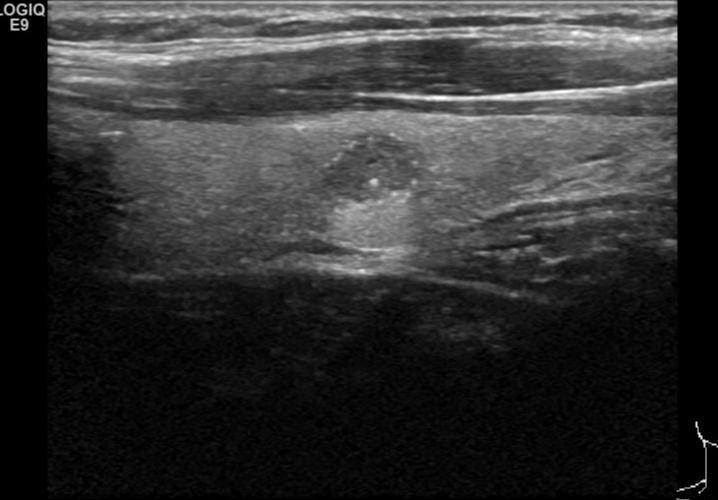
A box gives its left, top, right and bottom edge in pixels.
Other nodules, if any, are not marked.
B-mode thyroid ultrasound.
A nodule lies at [313, 125, 430, 207]. Biopsy confirmed a malignant nodule.